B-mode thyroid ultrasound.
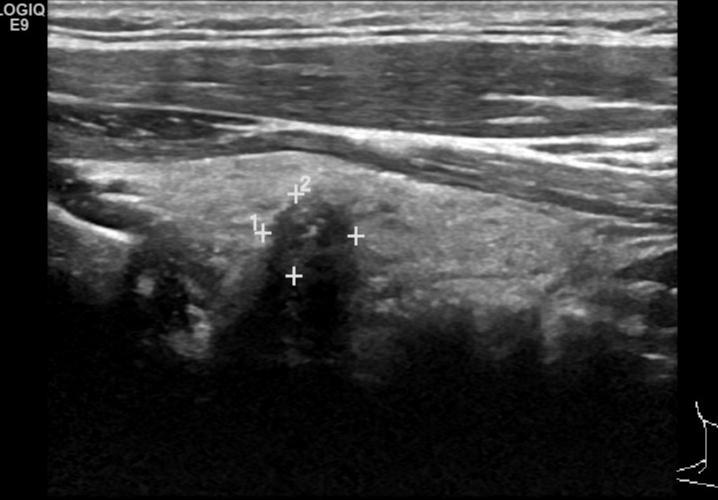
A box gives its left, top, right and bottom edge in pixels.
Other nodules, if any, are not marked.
{"nodules": [{"box": [266, 198, 347, 268]}], "biopsy": "malignant"}